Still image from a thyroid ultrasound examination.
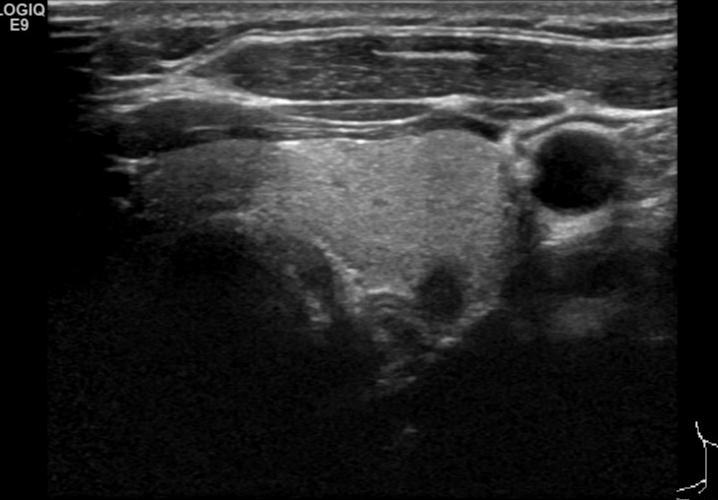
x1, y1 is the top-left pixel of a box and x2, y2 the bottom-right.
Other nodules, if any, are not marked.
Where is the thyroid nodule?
(x1=410 y1=246 x2=474 y2=339)
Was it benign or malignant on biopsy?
Biopsy showed a malignant nodule.